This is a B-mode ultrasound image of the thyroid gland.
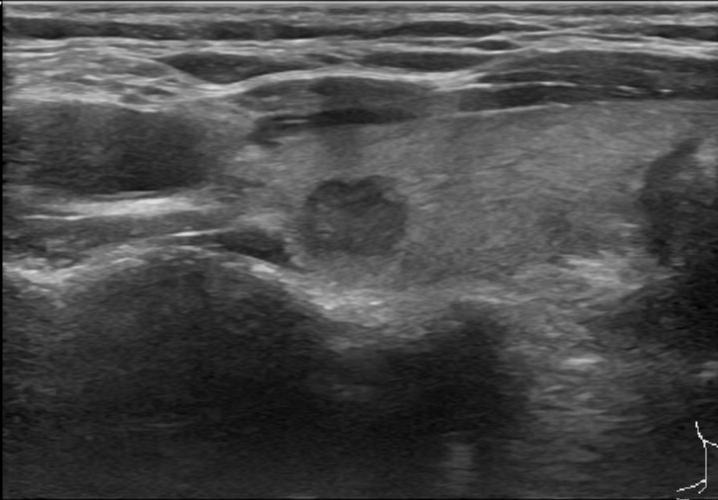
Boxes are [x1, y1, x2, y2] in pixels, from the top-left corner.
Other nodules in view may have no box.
{"nodules": [{"box": [295, 167, 421, 267]}], "biopsy": "malignant"}